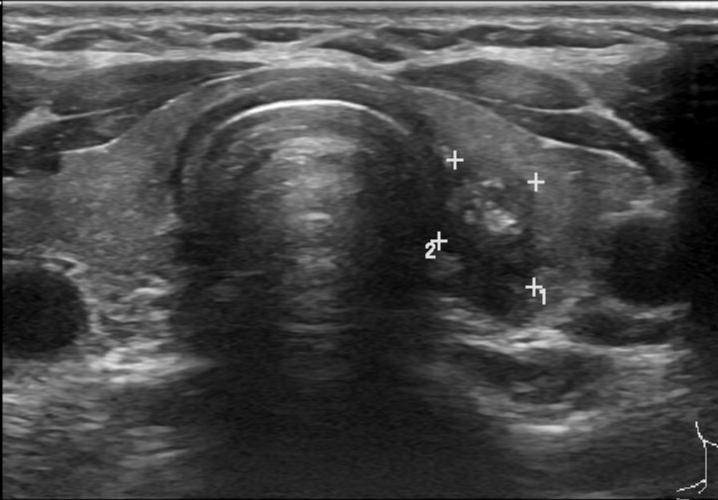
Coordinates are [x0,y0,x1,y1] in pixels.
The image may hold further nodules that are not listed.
Ultrasound of the thyroid gland, two-dimensional grey-scale view.
At [445,154,533,258] there is a thyroid nodule that proved malignant on biopsy.